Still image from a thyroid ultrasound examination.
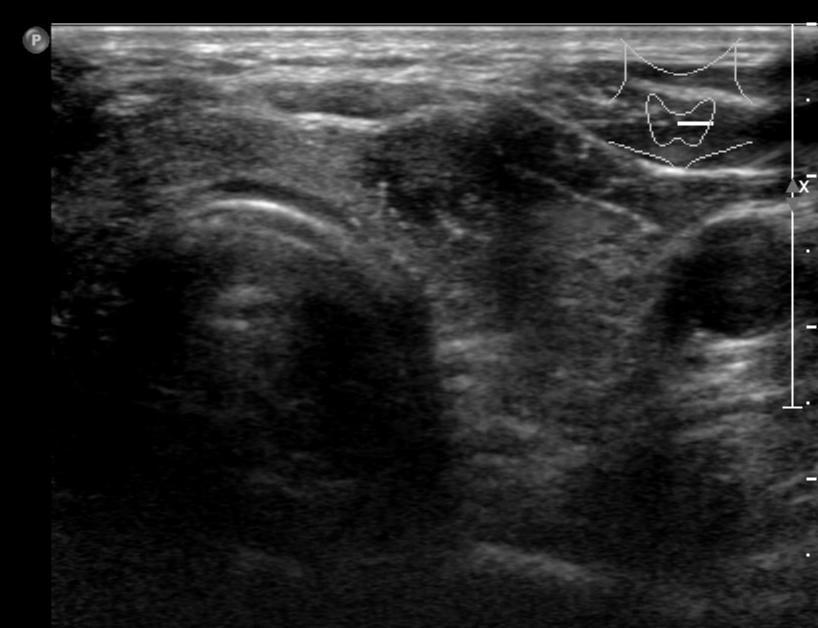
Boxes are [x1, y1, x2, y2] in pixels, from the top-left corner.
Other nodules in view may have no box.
Nodule: [348, 108, 492, 225]
Biopsy result: malignant